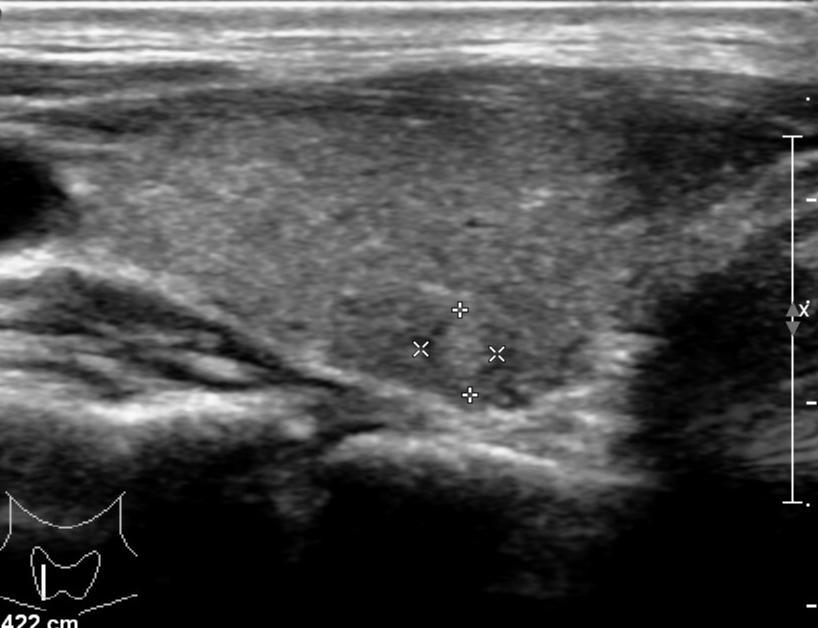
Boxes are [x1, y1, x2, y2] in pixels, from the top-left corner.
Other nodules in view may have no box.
Neck ultrasound showing the thyroid, grey scale.
Findings: There is a thyroid nodule at [428, 318, 492, 384].
Pathology: Benign.